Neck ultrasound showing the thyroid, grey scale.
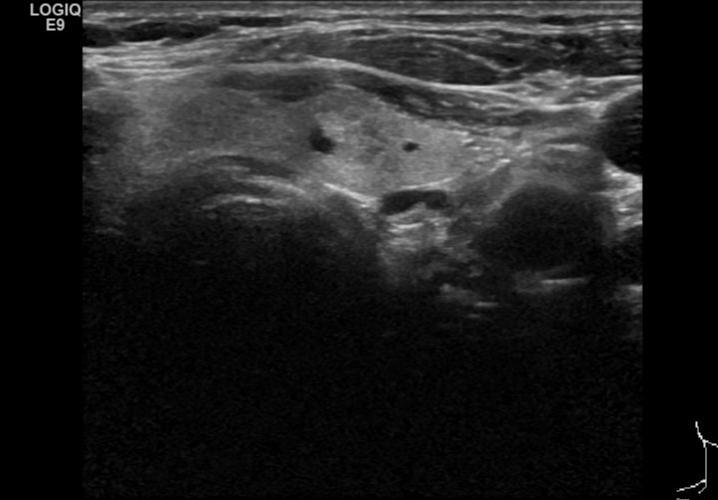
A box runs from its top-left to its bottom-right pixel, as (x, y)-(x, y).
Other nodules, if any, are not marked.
Pathology: benign
Location: (306, 82)-(403, 177)